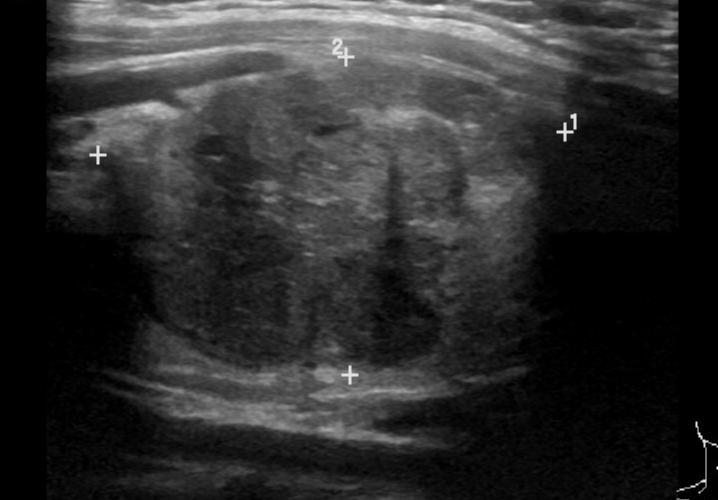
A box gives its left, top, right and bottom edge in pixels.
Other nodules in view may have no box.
Neck ultrasound showing the thyroid, grey scale.
Finding: The nodule is at [100, 69, 563, 377].
Outcome: Malignant.